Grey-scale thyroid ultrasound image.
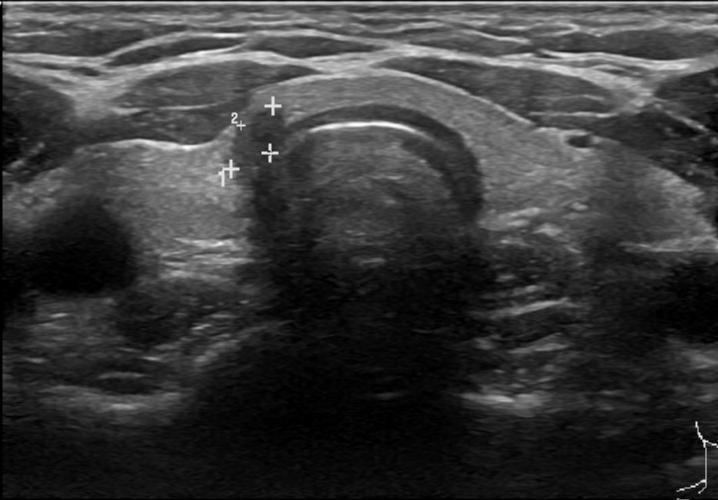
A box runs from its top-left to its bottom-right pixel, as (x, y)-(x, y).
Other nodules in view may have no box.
At (226, 104)-(289, 171) there is a thyroid nodule that proved malignant on biopsy.